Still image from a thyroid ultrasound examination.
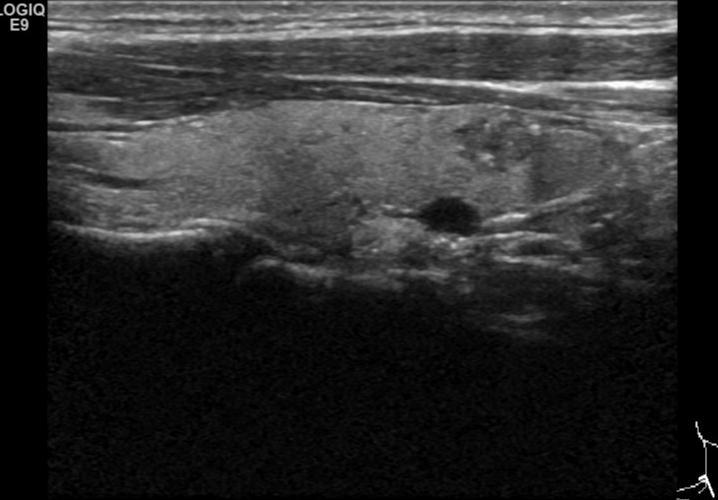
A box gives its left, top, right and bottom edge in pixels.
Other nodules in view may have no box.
At [454, 106, 547, 182] there is a thyroid nodule that proved malignant on biopsy.